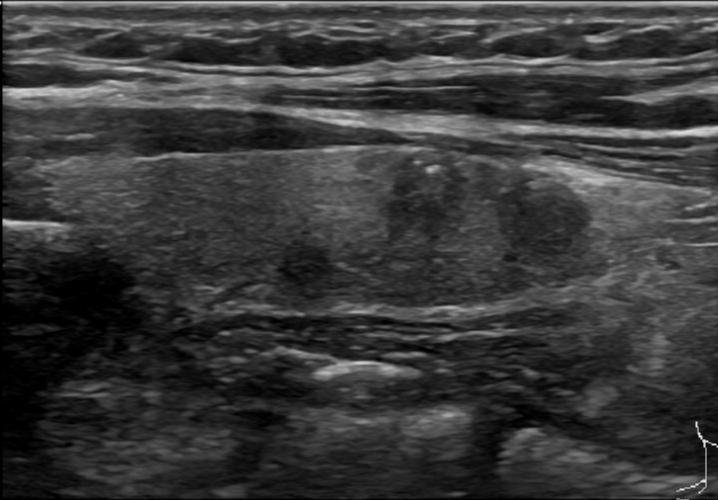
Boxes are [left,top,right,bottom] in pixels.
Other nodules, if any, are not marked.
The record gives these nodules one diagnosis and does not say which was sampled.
Neck ultrasound showing the thyroid, grey scale.
{"nodules": [{"box": [384,144,469,238]}, {"box": [492,155,601,266]}], "recorded_diagnosis": "malignant"}